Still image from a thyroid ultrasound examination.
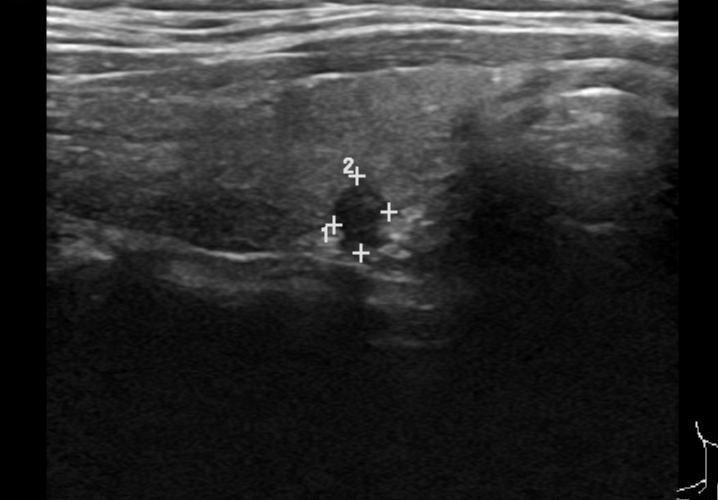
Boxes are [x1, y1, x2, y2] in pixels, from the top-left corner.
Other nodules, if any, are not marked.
Ultrasound: There is a thyroid nodule at [330, 179, 381, 246]. Its width is under a tenth of the image's.
Biopsy: Malignant.